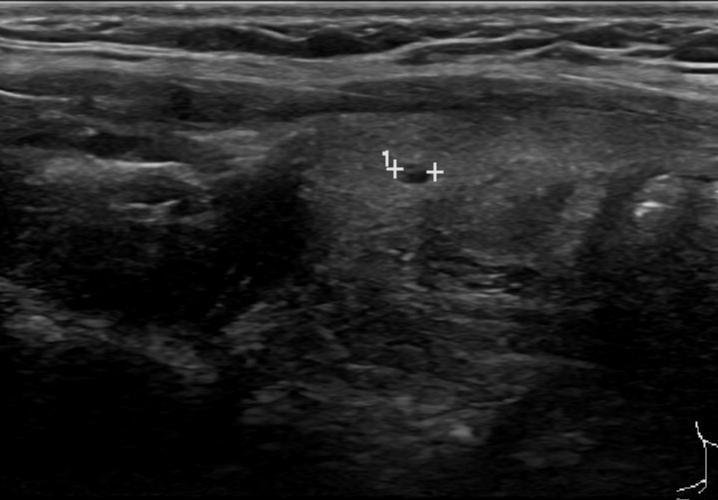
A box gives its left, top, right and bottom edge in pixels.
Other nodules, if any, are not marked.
Ultrasound of the thyroid gland, two-dimensional grey-scale view.
A thyroid nodule is seen at [400, 155, 430, 188]. Biopsy result: benign.